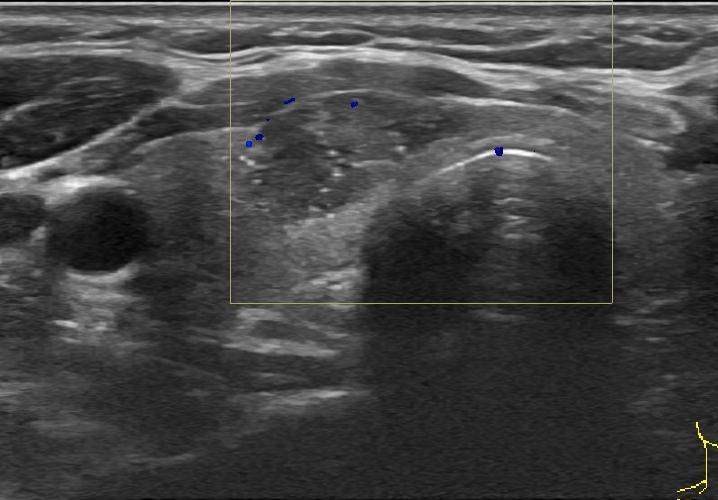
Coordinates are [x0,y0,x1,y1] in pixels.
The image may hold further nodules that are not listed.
Still image from a thyroid ultrasound examination.
The nodule is at [239,82,476,225]. Biopsy confirmed a malignant nodule.